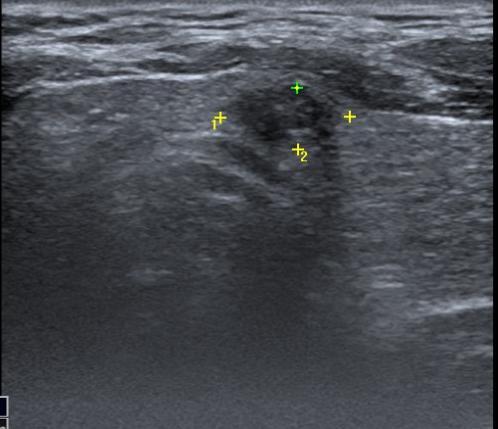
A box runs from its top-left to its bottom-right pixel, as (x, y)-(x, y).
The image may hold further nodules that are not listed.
B-mode thyroid ultrasound.
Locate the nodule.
(214, 76)-(349, 153)
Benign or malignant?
It was malignant on biopsy.